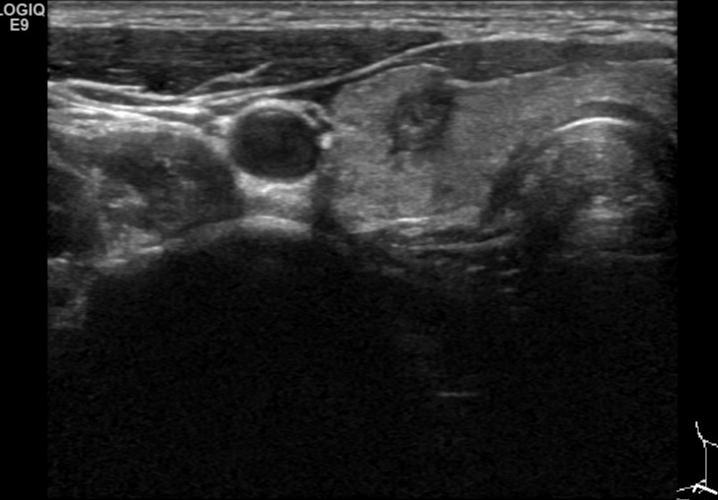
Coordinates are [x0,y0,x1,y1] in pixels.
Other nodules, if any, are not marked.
This is a B-mode ultrasound image of the thyroid gland.
At [384,75,460,162] there is a thyroid nodule that proved malignant on biopsy.